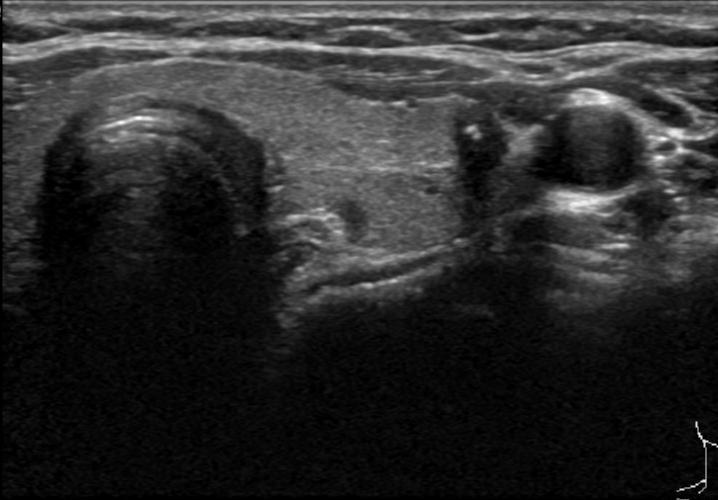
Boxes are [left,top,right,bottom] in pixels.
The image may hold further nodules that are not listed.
This is a B-mode ultrasound image of the thyroid gland.
Thyroid nodule at [441,94,511,164]. Biopsy confirmed a malignant nodule.